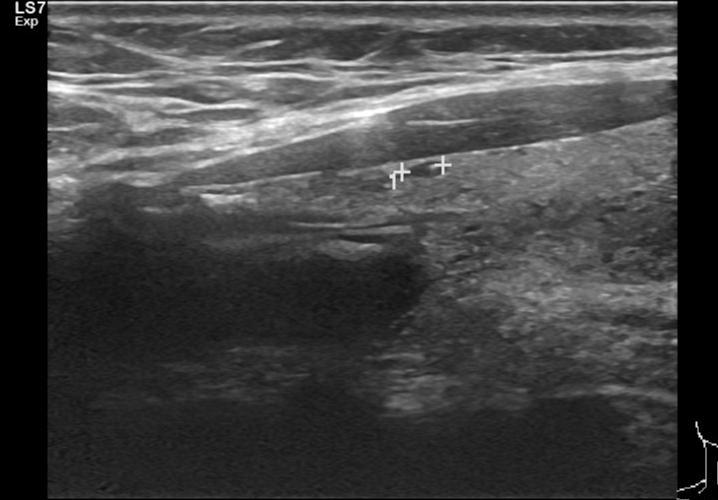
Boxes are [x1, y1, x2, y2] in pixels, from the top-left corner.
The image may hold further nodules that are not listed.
Grey-scale thyroid ultrasound image.
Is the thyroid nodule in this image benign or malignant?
Biopsy showed a benign nodule.
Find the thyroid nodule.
The nodule is at [408, 156, 441, 183].